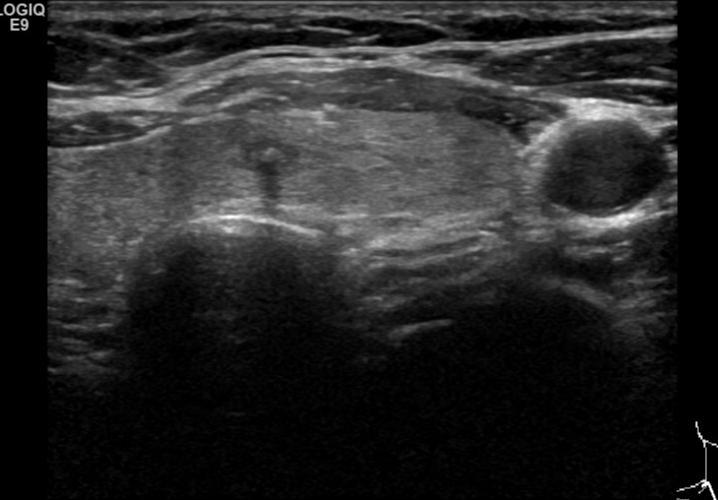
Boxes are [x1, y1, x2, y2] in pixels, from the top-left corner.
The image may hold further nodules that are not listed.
Grey-scale thyroid ultrasound image.
{"nodules": [{"box": [229, 131, 300, 180]}], "biopsy": "benign"}